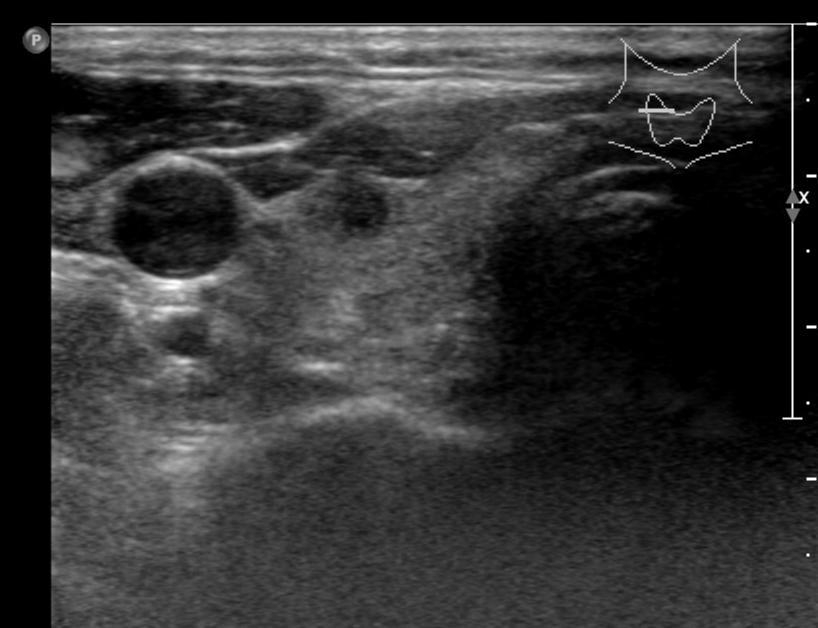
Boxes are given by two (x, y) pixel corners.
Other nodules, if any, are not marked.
Still image from a thyroid ultrasound examination.
Location: (297, 164)-(394, 240)
Pathology: malignant